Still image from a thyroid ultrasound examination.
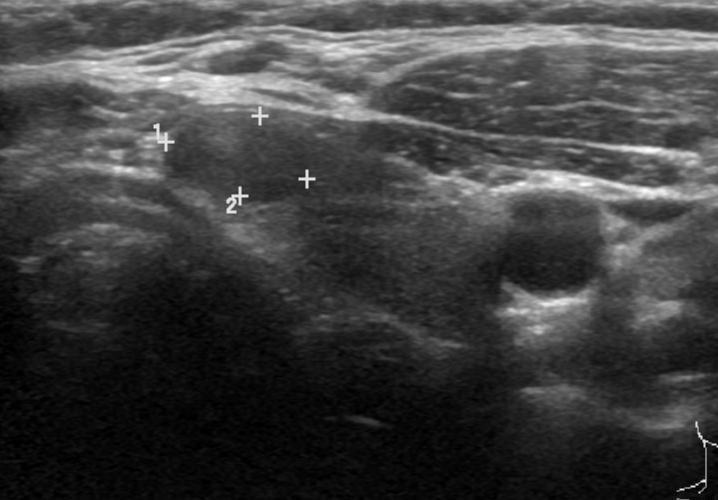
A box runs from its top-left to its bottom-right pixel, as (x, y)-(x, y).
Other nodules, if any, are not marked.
FINDINGS
A thyroid nodule is seen at (167, 105)-(300, 200).
BIOPSY
Benign nodule.